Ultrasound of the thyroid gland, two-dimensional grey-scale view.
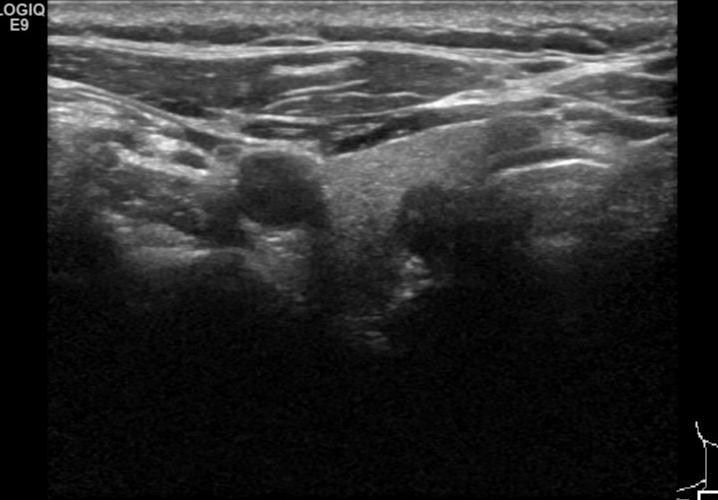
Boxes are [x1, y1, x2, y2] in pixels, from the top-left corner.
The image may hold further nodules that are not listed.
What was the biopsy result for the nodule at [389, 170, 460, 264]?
Malignant.